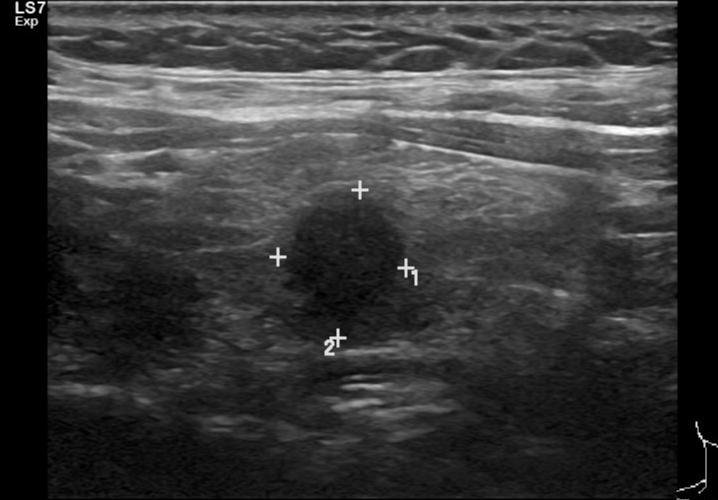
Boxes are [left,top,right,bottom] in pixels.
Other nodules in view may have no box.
B-mode thyroid ultrasound.
Finding: A nodule lies at [289,190,404,335].
Outcome: Malignant.